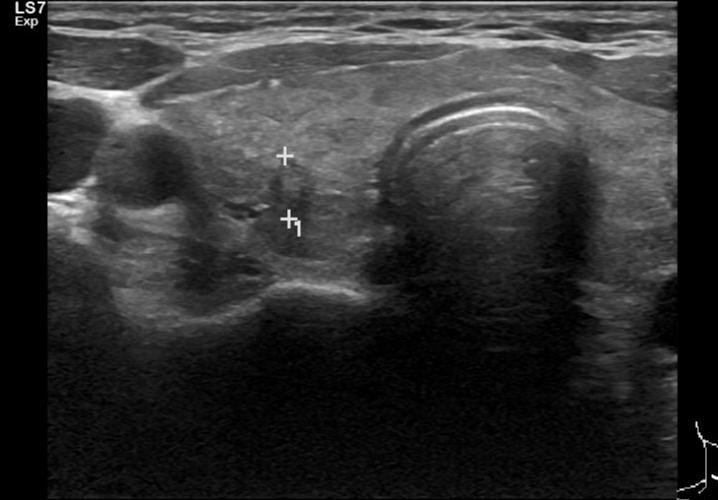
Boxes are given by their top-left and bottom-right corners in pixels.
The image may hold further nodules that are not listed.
Neck ultrasound showing the thyroid, grey scale.
A thyroid nodule is seen at (265,159) to (325,214). It spans less than a tenth of the image width. Benign on biopsy.